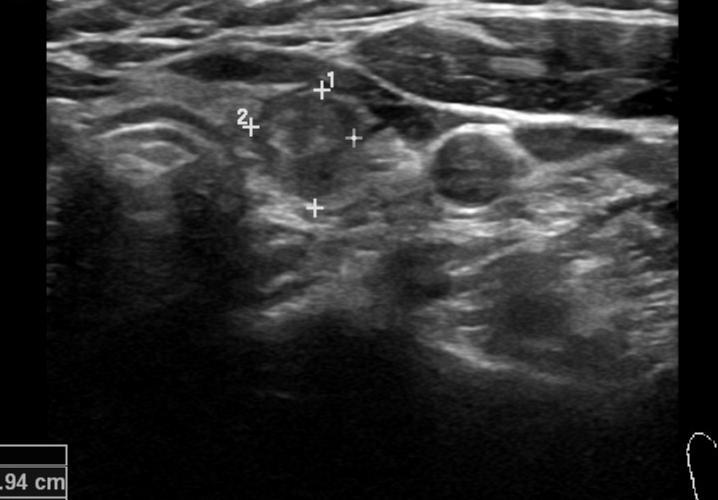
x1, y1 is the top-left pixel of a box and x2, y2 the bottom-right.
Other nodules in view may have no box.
Still image from a thyroid ultrasound examination.
Thyroid nodule at (x1=255 y1=85 x2=357 y2=208). The biopsy-confirmed diagnosis is malignant.